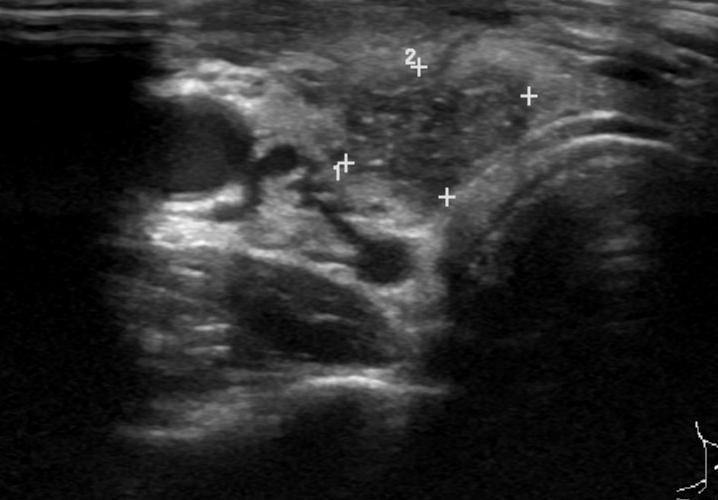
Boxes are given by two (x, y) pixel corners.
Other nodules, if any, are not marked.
Grey-scale thyroid ultrasound image.
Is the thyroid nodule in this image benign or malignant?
Biopsy showed a malignant nodule.
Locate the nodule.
(349, 63)-(529, 188)